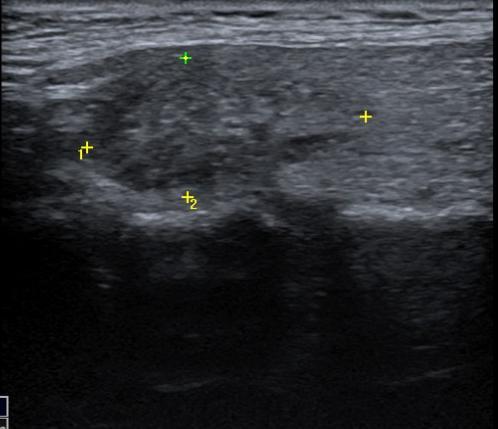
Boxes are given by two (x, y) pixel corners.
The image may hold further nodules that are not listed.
Thyroid sonogram, B-mode.
A malignant thyroid nodule, confirmed by biopsy, at (78, 60)-(360, 191).